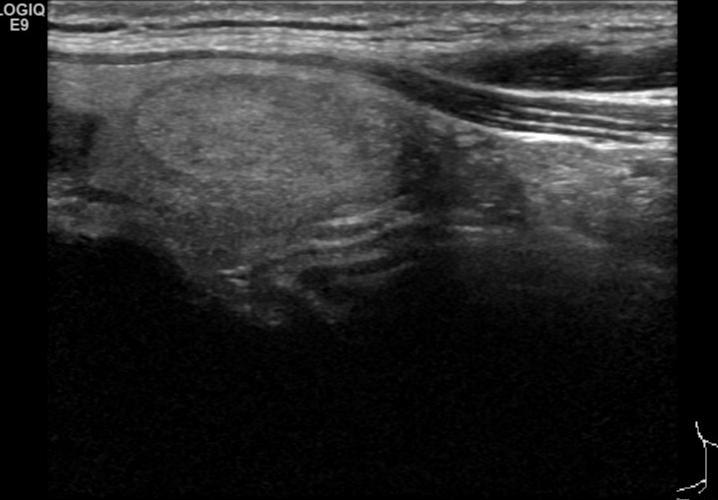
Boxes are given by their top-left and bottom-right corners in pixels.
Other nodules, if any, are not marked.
B-mode thyroid ultrasound.
A thyroid nodule occupies (126,59) to (433,212). It spans about two fifths of the image width. The biopsy-confirmed diagnosis is benign.